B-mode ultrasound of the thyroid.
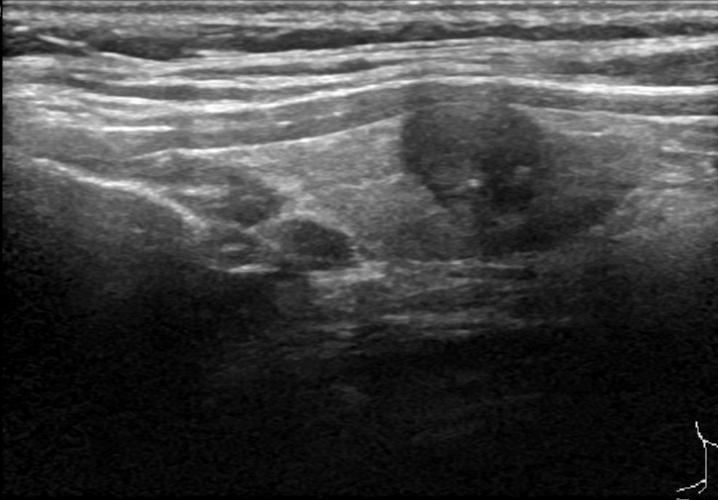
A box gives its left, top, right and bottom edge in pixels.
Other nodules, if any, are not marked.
FINDINGS
The nodule is at [388, 94, 558, 220].
BIOPSY
Malignant.